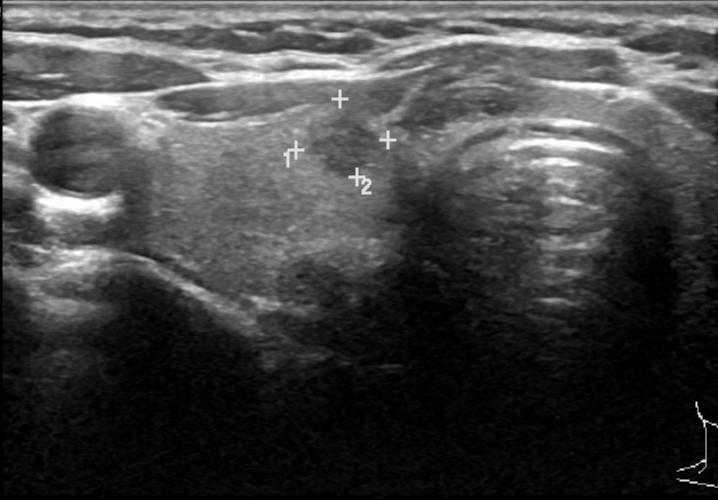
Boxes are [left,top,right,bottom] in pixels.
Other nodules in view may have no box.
Thyroid sonogram, B-mode.
A malignant thyroid nodule, confirmed by biopsy, at [303,109,378,172].